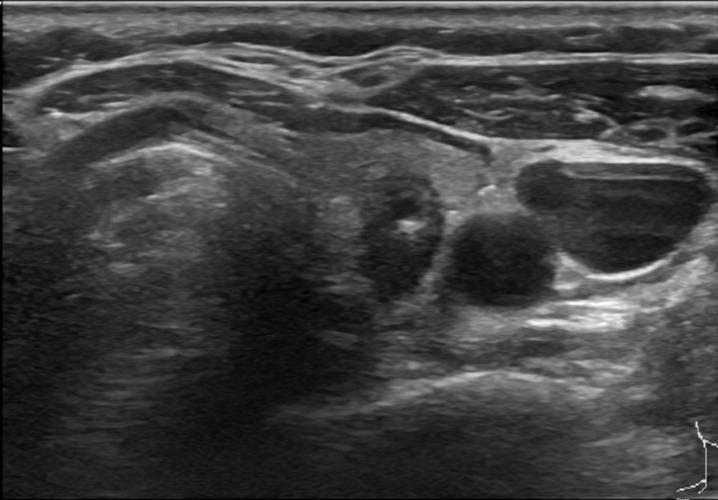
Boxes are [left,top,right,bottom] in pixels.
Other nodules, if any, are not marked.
Still image from a thyroid ultrasound examination.
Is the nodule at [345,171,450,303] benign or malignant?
Malignant on biopsy.